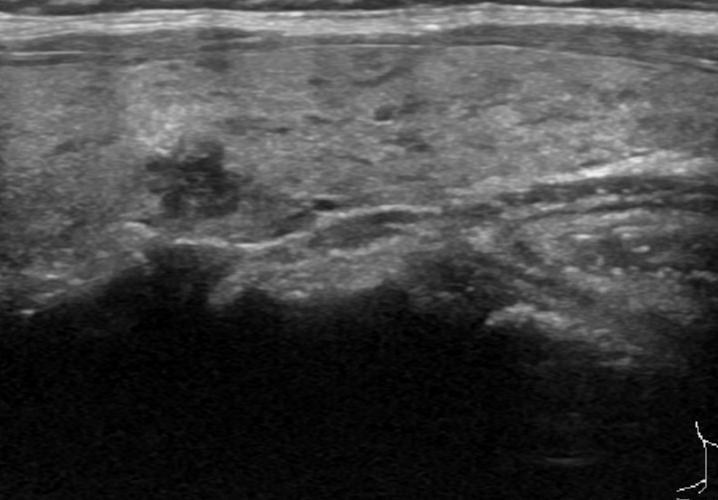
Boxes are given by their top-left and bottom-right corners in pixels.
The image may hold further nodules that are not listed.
Neck ultrasound showing the thyroid, grey scale.
Location: (135,125) to (251,231)
Pathology: malignant